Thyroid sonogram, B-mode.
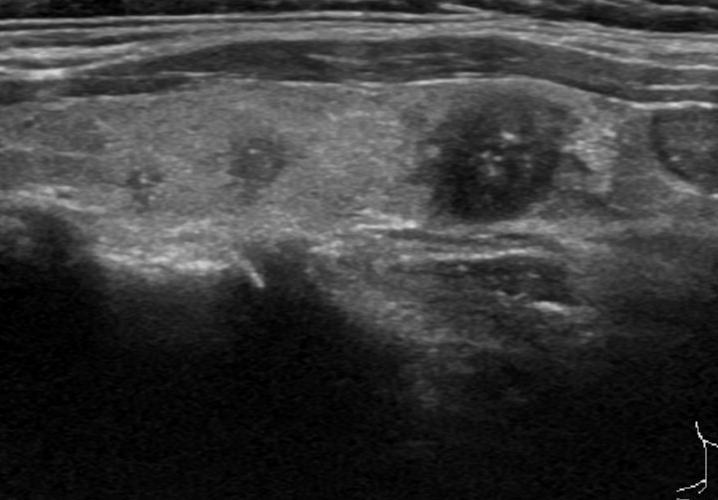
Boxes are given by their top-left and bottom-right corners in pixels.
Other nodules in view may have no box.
A thyroid nodule occupies (394,79) to (586,238). It was malignant on biopsy.